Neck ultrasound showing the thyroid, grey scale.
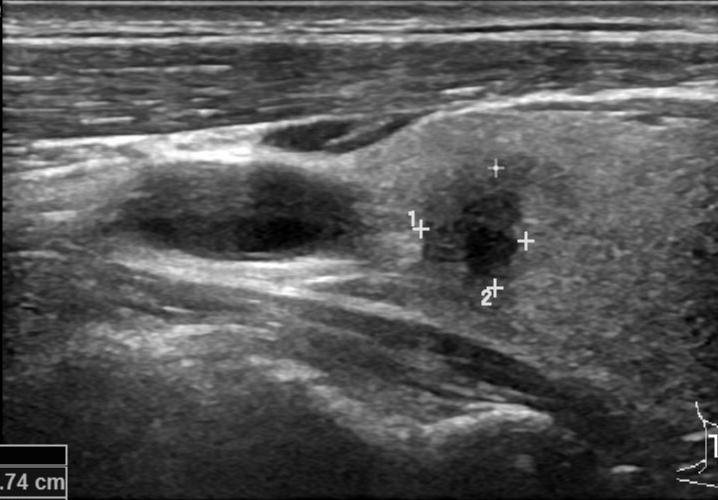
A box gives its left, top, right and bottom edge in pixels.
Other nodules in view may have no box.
There is a thyroid nodule at [428, 170, 518, 286]. Biopsy confirmed a malignant nodule.